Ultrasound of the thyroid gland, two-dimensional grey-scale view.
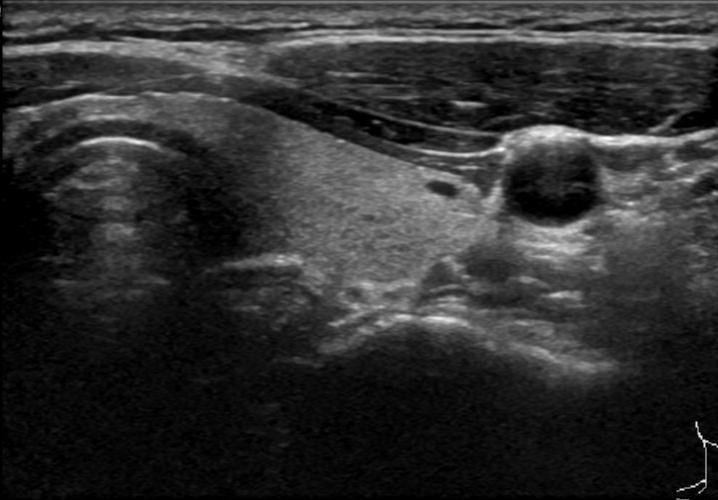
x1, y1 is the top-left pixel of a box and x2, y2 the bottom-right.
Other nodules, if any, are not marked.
Biopsy-proven benign nodule at (x1=421 y1=168 x2=465 y2=210). It spans less than a tenth of the image width.